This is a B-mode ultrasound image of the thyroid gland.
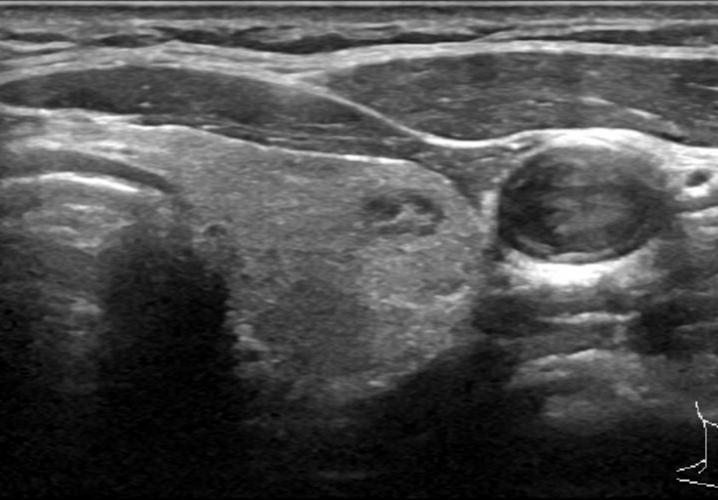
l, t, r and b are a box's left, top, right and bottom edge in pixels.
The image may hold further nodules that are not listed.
Findings: There is a thyroid nodule at (l=353, t=178, r=451, b=248).
Pathology: Benign nodule.